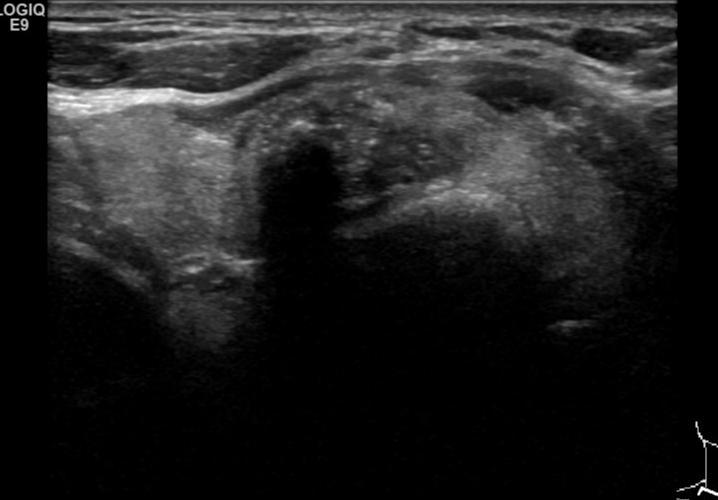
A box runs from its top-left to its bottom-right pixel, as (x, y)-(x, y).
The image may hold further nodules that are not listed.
This is a B-mode ultrasound image of the thyroid gland.
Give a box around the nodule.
The nodule is at (222, 79)-(479, 213).
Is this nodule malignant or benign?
Biopsy showed a malignant nodule.